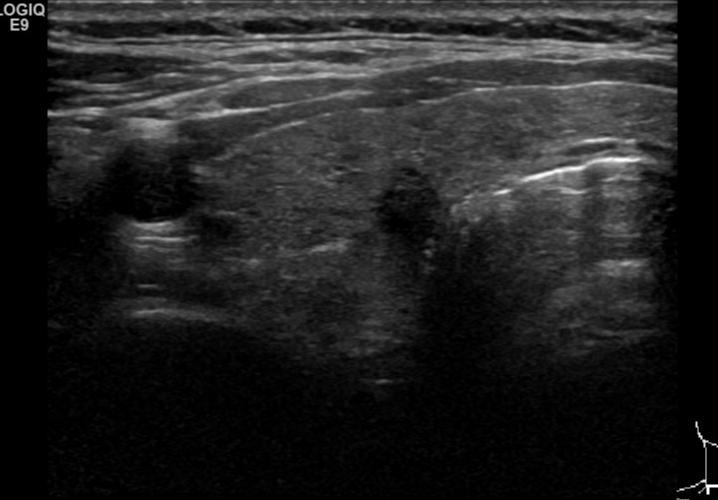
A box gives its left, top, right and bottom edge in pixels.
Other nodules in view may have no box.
Grey-scale thyroid ultrasound image.
FINDINGS
Thyroid nodule at [368, 148, 445, 272].
BIOPSY
Malignant nodule.